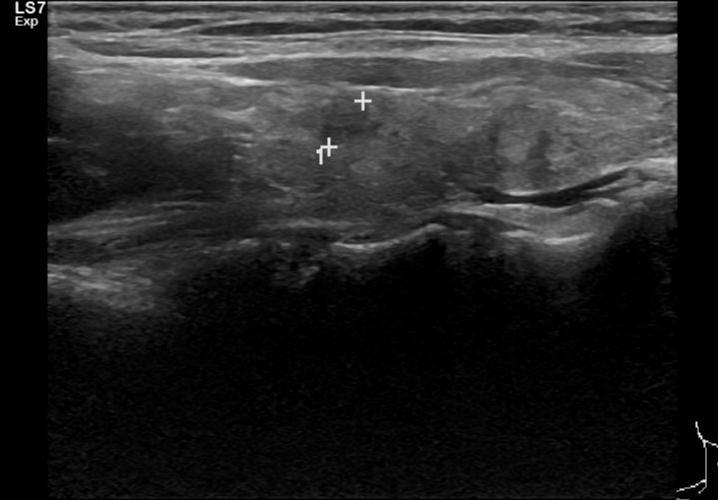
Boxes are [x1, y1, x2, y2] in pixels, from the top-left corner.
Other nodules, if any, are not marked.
This is a B-mode ultrasound image of the thyroid gland.
{"nodules": [{"box": [316, 86, 361, 142]}], "biopsy": "benign"}